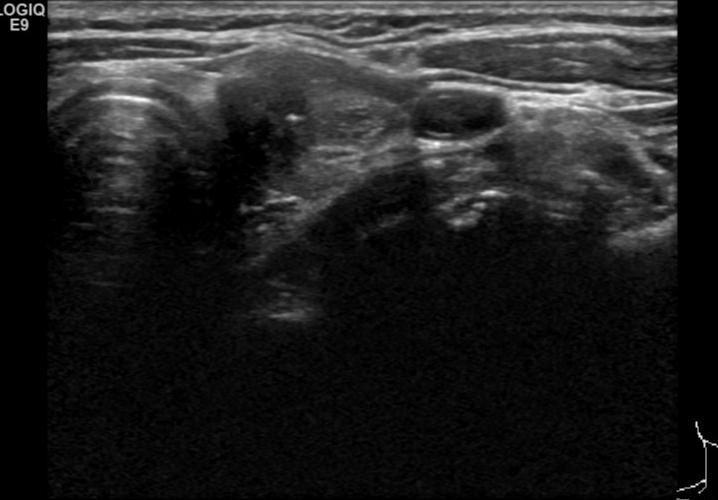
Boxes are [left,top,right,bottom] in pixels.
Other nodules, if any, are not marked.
Thyroid sonogram, B-mode.
{"nodules": [{"box": [210,62,321,188]}], "biopsy": "malignant"}